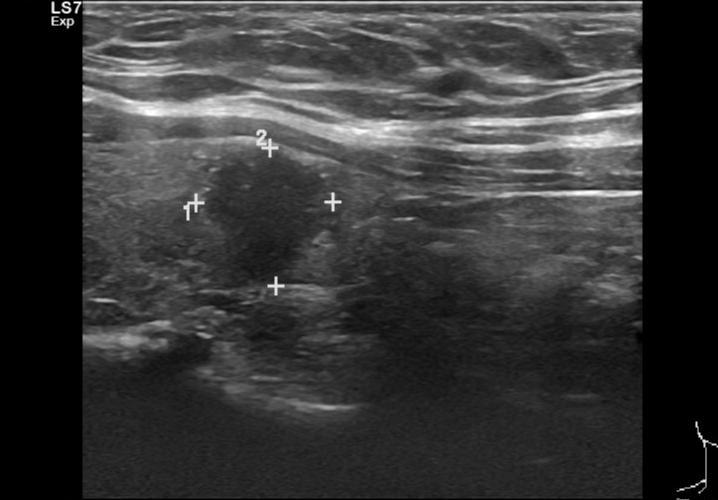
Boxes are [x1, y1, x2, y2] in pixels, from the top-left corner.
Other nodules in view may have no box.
B-mode thyroid ultrasound.
A thyroid nodule is seen at [200, 143, 329, 280]. Biopsy result: malignant.